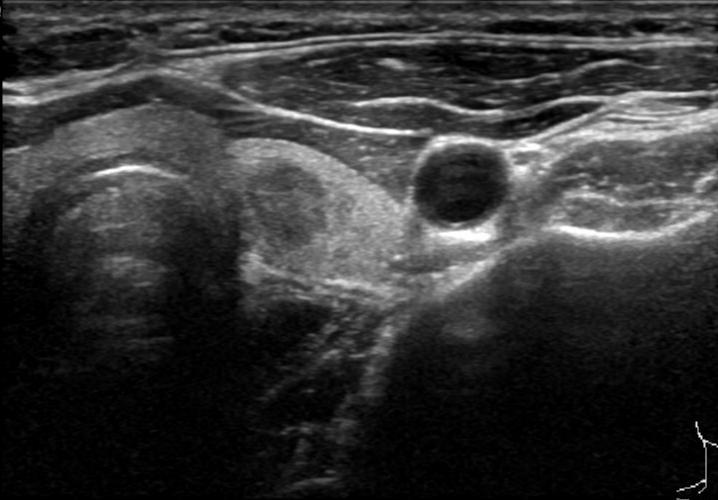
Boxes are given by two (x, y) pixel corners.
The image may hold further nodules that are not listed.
B-mode thyroid ultrasound.
Ultrasound: The nodule is at (236, 152)-(334, 250).
Biopsy: Malignant nodule.